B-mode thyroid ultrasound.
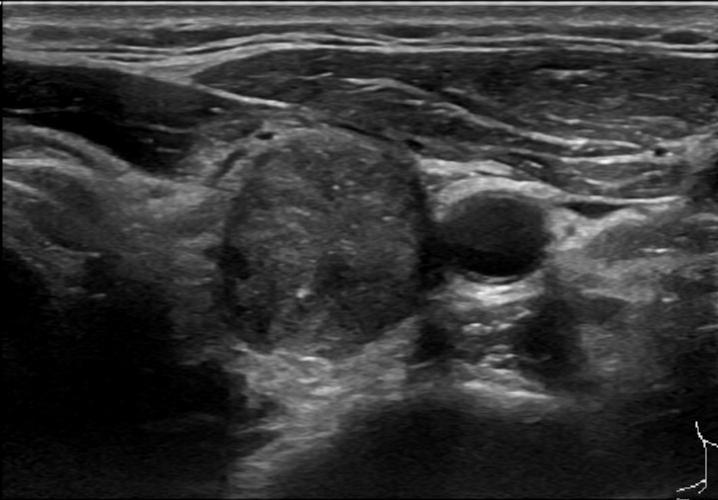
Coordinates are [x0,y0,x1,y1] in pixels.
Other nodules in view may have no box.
Findings: The nodule is at [205,114,438,365].
Pathology: Malignant.